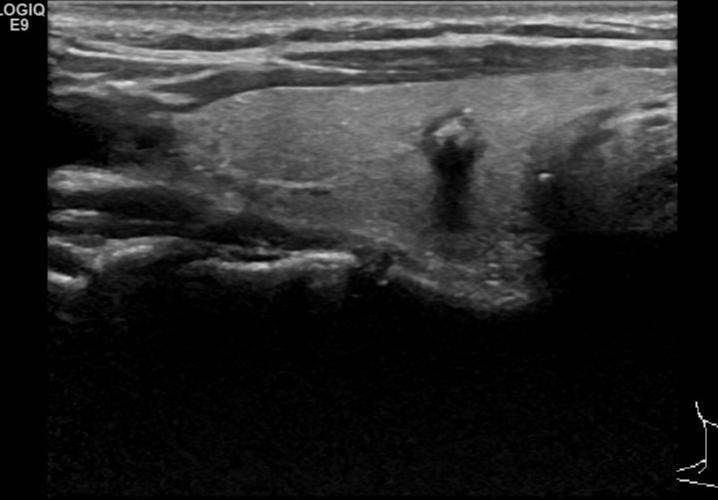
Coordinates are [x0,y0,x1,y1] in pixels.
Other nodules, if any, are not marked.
Neck ultrasound showing the thyroid, grey scale.
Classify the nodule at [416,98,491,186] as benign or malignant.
Malignant on biopsy.